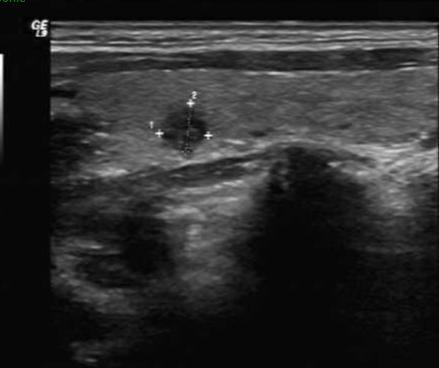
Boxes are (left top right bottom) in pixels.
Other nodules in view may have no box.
Ultrasound of the thyroid gland, two-dimensional grey-scale view.
The nodule is at (158 101 212 160). Biopsy confirmed a malignant nodule.